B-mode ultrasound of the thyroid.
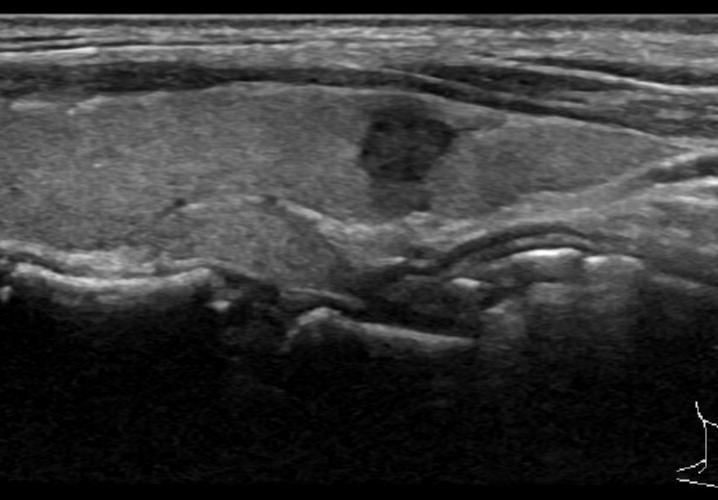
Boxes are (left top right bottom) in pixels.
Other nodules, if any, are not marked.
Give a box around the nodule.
At (349 95 460 191).
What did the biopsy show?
Malignant on biopsy.